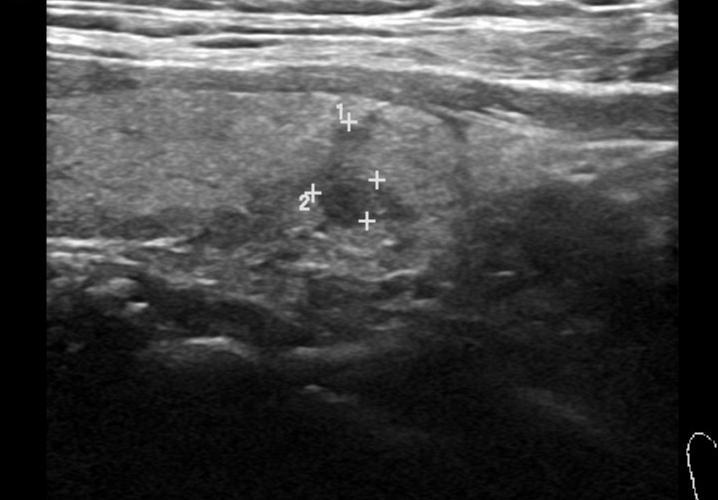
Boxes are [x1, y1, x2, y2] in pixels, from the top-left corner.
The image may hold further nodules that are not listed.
Thyroid sonogram, B-mode.
Findings: A nodule lies at [316, 125, 370, 230]. It spans less than a tenth of the image width.
Pathology: Malignant nodule.